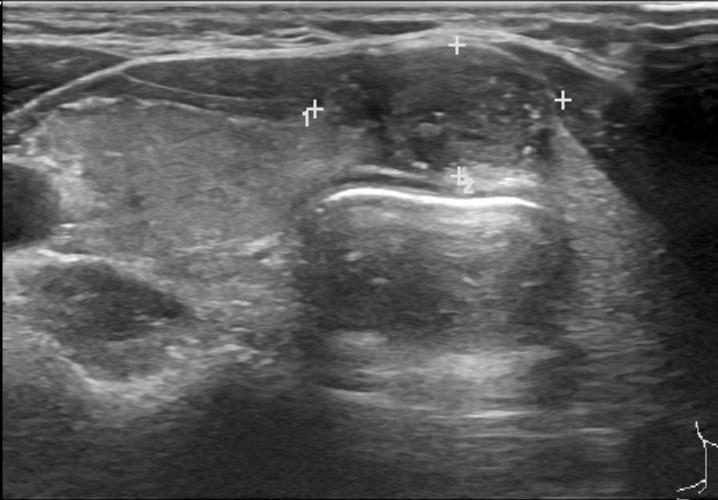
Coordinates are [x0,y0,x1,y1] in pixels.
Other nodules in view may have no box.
Thyroid sonogram, B-mode.
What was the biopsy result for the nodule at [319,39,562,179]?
Malignant.